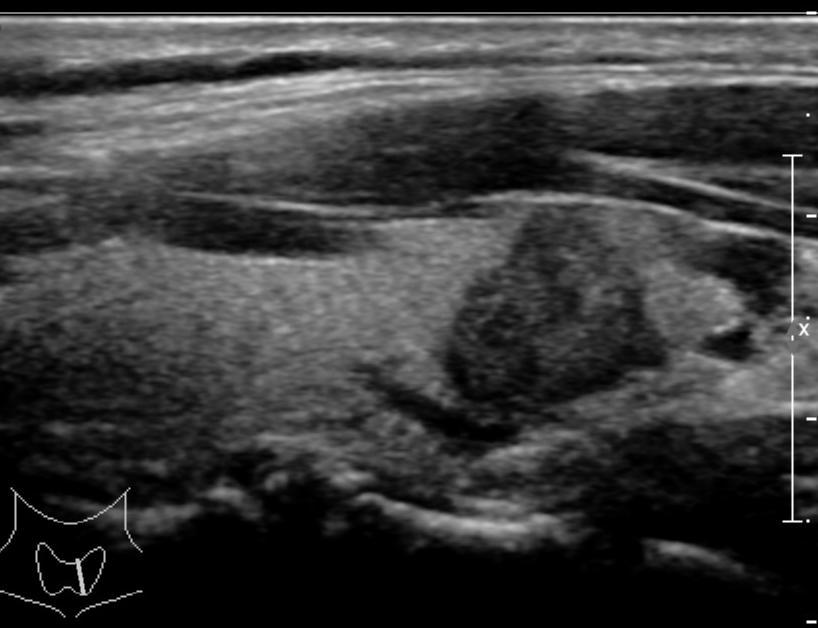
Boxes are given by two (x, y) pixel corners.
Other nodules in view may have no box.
Ultrasound of the thyroid gland, two-dimensional grey-scale view.
FINDINGS
Thyroid nodule at (426, 191)-(685, 416).
BIOPSY
Malignant.